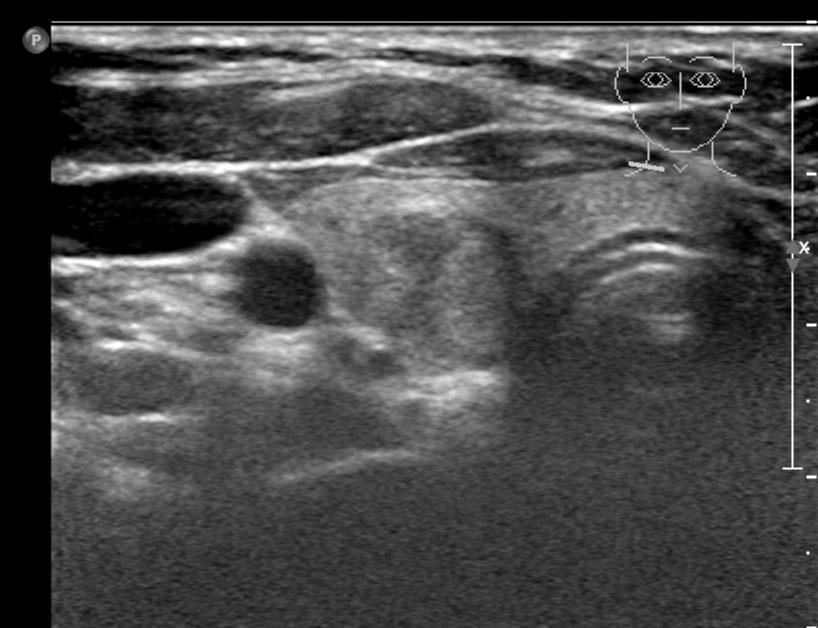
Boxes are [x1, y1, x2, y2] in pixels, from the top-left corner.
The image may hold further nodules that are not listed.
B-mode thyroid ultrasound.
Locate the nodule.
At [403, 206, 529, 373].
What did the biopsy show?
It was benign on biopsy.